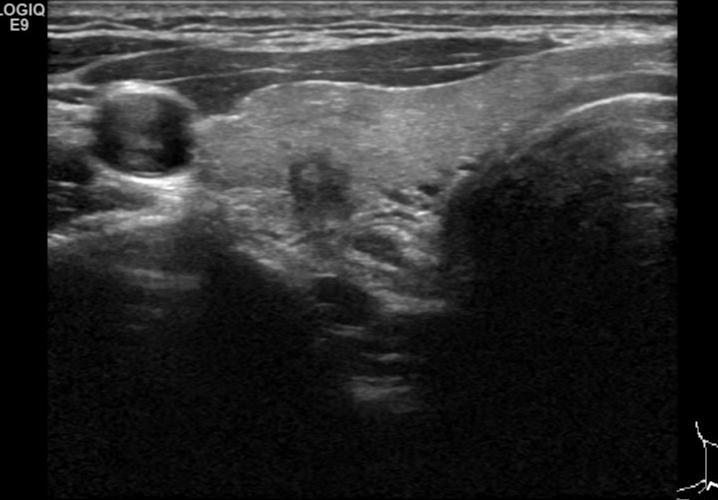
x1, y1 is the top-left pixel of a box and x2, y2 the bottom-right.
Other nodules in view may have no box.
Ultrasound of the thyroid gland, two-dimensional grey-scale view.
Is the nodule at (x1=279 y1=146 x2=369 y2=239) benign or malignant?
Malignant.